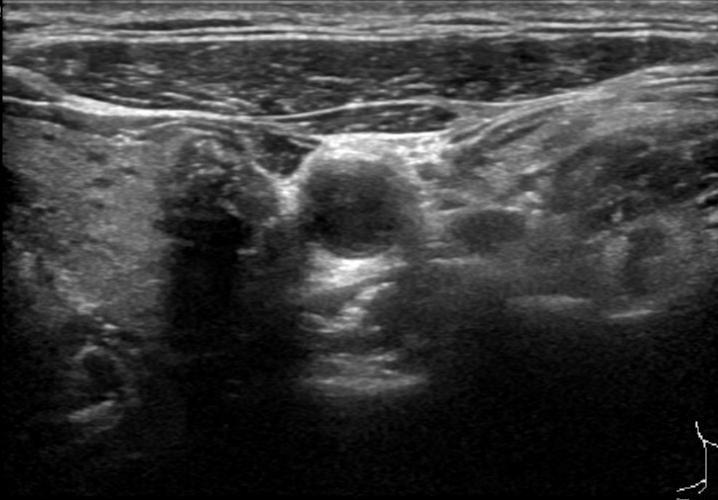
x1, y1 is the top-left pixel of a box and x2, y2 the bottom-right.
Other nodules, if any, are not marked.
Neck ultrasound showing the thyroid, grey scale.
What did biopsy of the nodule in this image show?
Malignant on biopsy.
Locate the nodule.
The nodule is at (x1=153 y1=130 x2=277 y2=264).